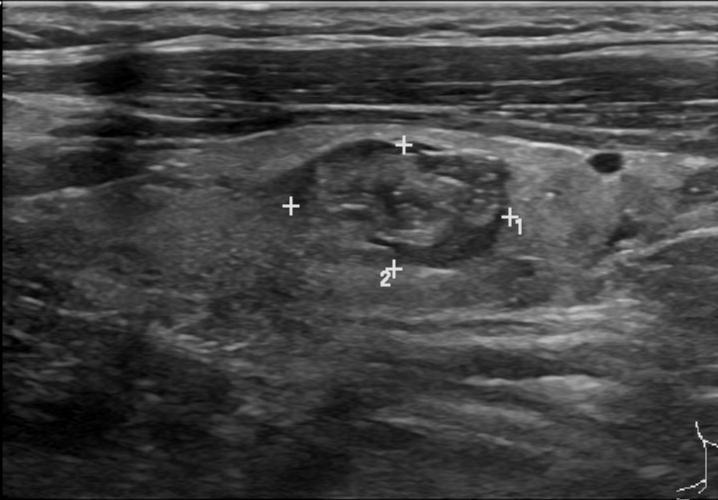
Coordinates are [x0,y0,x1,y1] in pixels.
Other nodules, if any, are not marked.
Thyroid sonogram, B-mode.
Finding: A thyroid nodule occupies [293,139,507,268].
Outcome: Malignant.